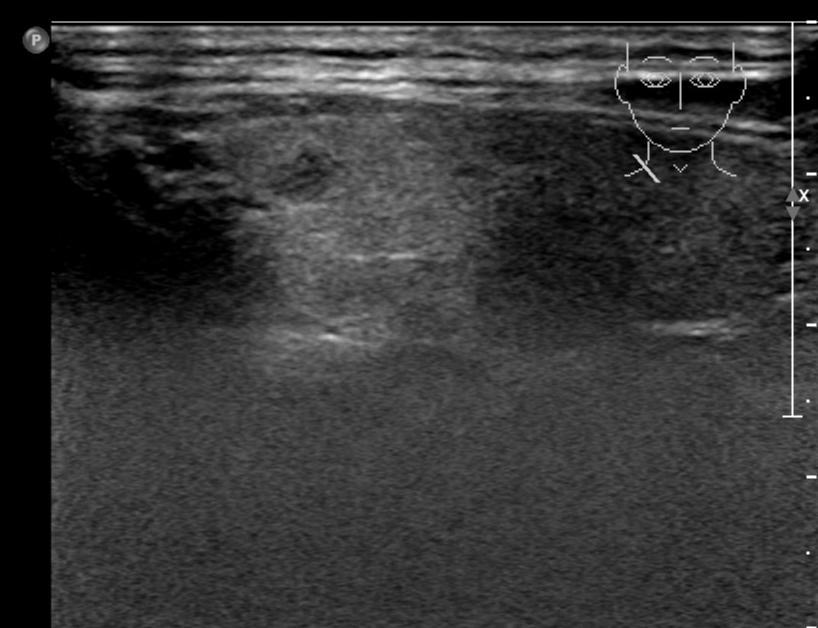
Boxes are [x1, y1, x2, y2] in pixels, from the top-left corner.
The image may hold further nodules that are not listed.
Thyroid sonogram, B-mode.
A thyroid nodule occupies [262, 137, 347, 220]. Benign on biopsy.